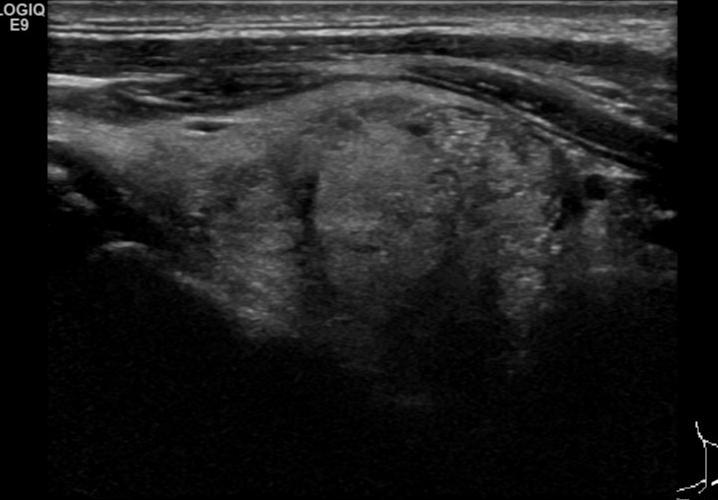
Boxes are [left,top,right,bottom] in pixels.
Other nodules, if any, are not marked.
Still image from a thyroid ultrasound examination.
{"nodules": [{"box": [198,90,584,360]}], "biopsy": "benign"}